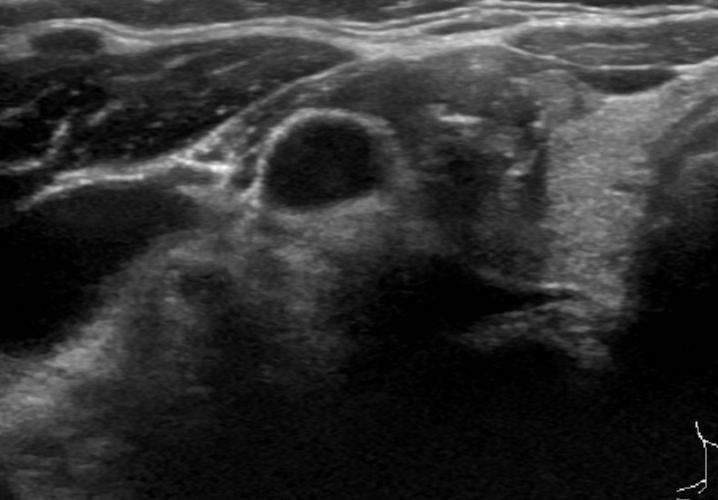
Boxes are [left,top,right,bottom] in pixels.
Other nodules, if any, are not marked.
Grey-scale thyroid ultrasound image.
Location: [392,43,547,186]
Pathology: malignant